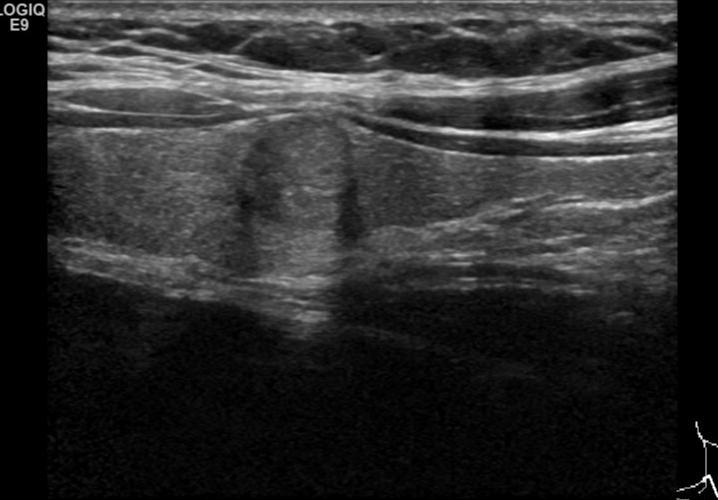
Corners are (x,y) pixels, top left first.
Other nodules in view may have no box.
Thyroid sonogram, B-mode.
A thyroid nodule occupies (234,110) to (366,240). Biopsy result: malignant.